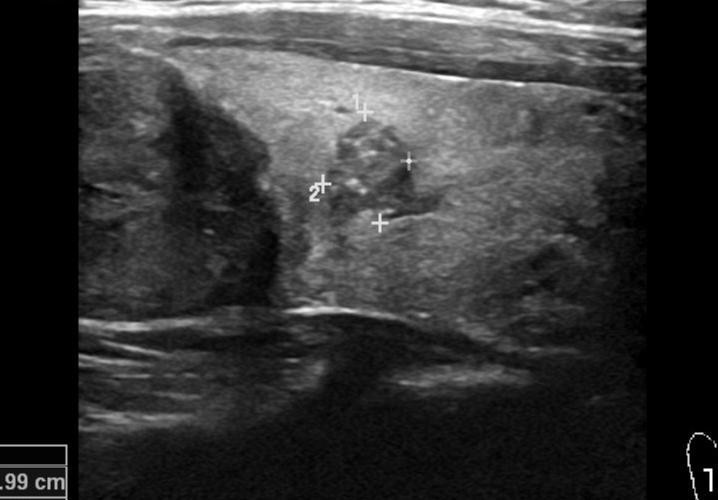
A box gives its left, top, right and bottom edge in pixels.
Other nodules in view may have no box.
Thyroid sonogram, B-mode.
biopsy: malignant
nodule box: [327, 123, 406, 215]